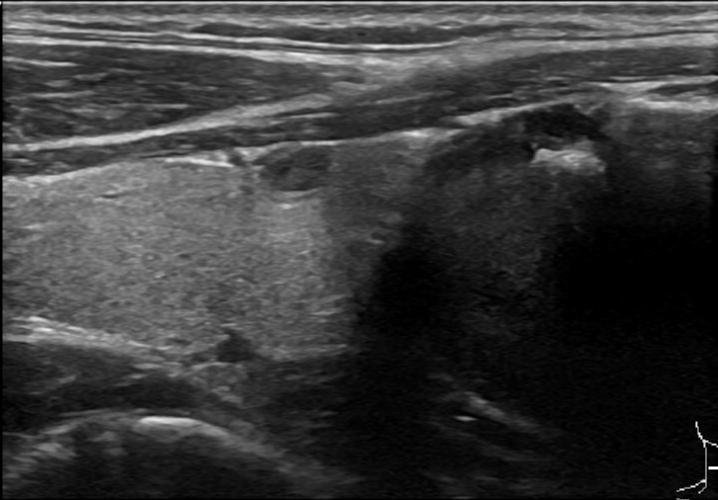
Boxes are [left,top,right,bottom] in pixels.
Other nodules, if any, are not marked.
B-mode thyroid ultrasound.
There is a thyroid nodule at [243,143,342,198]. It was benign on biopsy.